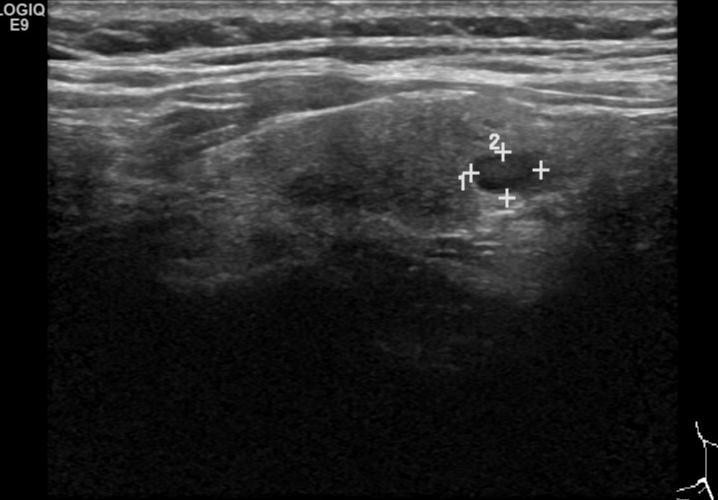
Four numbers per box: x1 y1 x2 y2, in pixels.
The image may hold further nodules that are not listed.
Ultrasound of the thyroid gland, two-dimensional grey-scale view.
There is a thyroid nodule at (473 152 535 194). Its width is under a tenth of the image's. It was benign on biopsy.